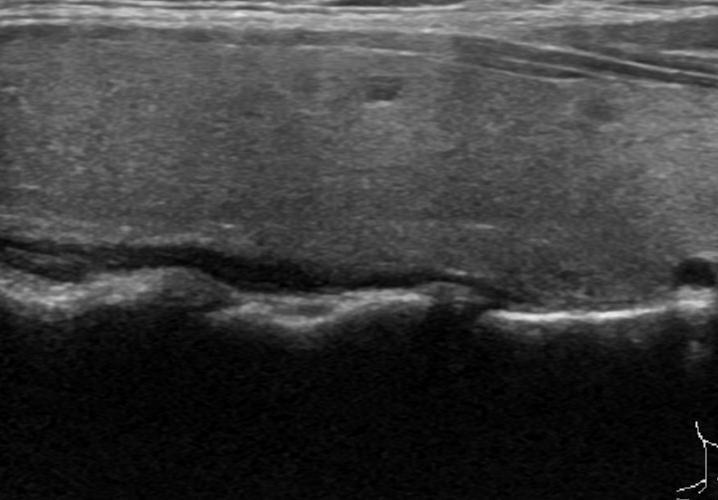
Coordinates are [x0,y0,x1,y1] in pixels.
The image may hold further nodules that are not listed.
Still image from a thyroid ultrasound examination.
FINDINGS
A nodule lies at [353,67,409,111].
BIOPSY
Benign.